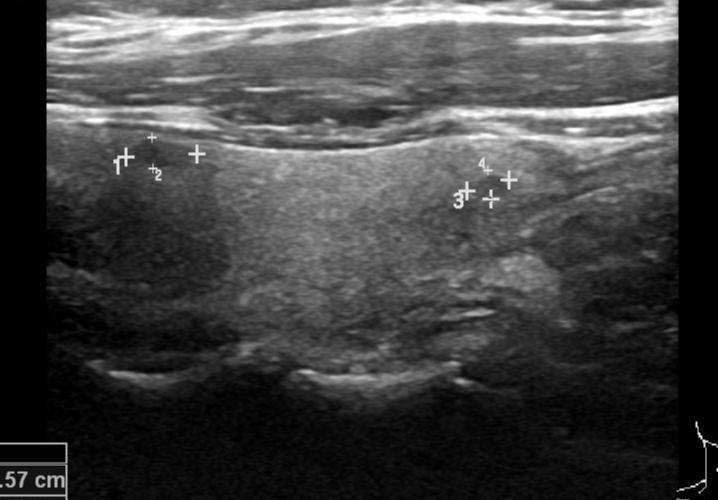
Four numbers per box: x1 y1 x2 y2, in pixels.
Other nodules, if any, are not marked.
B-mode thyroid ultrasound.
Finding: A nodule lies at (126 142 192 166).
Outcome: Benign.